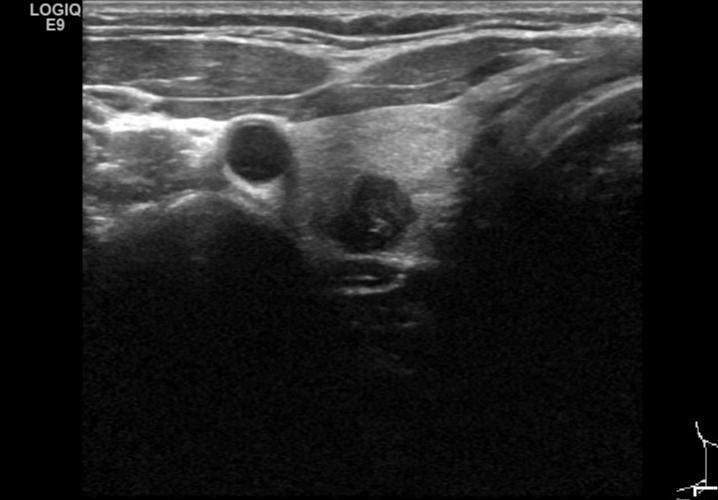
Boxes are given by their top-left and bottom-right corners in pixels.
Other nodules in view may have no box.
B-mode thyroid ultrasound.
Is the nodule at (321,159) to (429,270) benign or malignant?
It was malignant on biopsy.